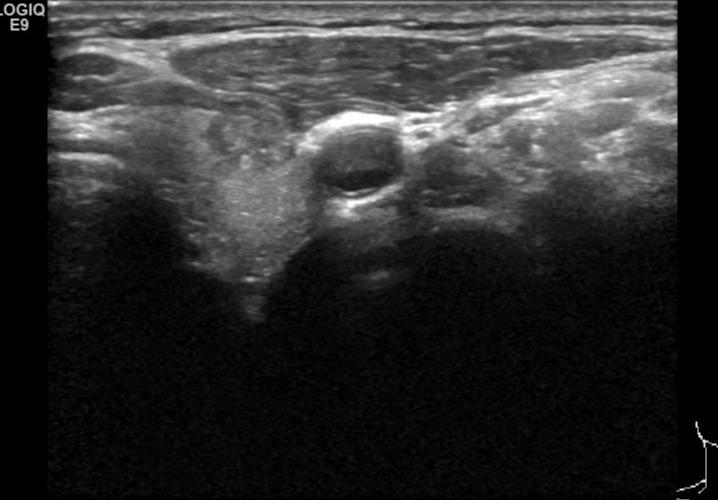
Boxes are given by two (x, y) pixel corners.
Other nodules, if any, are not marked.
Ultrasound of the thyroid gland, two-dimensional grey-scale view.
Pathology: malignant
Location: (196, 91)-(297, 178)